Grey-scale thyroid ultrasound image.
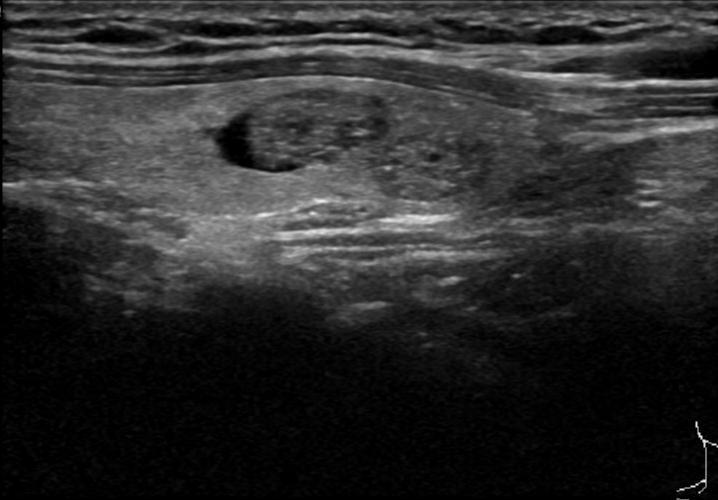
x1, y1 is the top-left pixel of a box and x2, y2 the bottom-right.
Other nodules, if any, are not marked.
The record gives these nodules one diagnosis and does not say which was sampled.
nodule box 1: (x1=203 y1=81 x2=404 y2=179)
nodule box 2: (x1=372 y1=118 x2=502 y2=203)
diagnosis: benign (for the image as a whole)